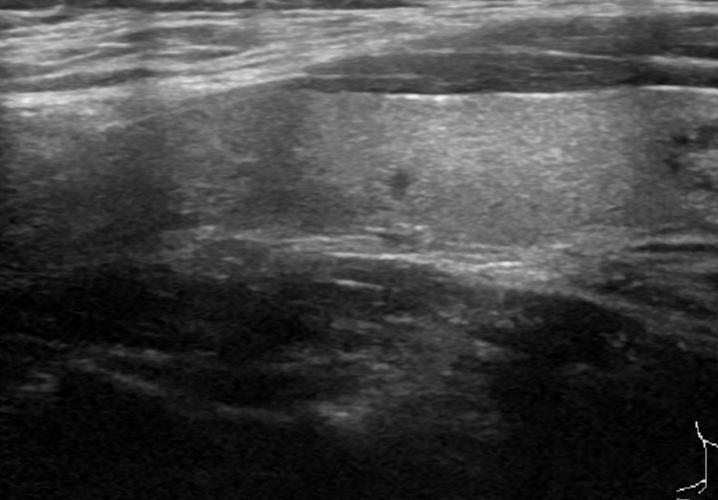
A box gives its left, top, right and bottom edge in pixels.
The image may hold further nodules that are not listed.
Thyroid sonogram, B-mode.
{"nodules": [{"box": [382, 155, 417, 210]}], "biopsy": "benign"}